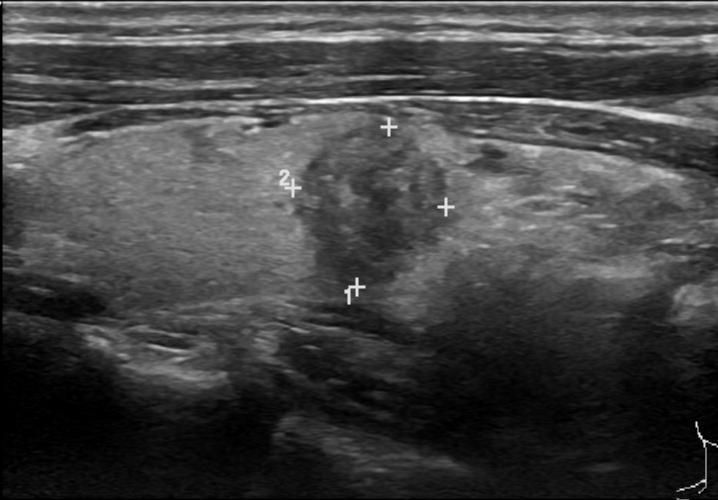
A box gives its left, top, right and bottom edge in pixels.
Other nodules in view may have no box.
Still image from a thyroid ultrasound examination.
There is a thyroid nodule at [292, 131, 450, 287]. Malignant on biopsy.